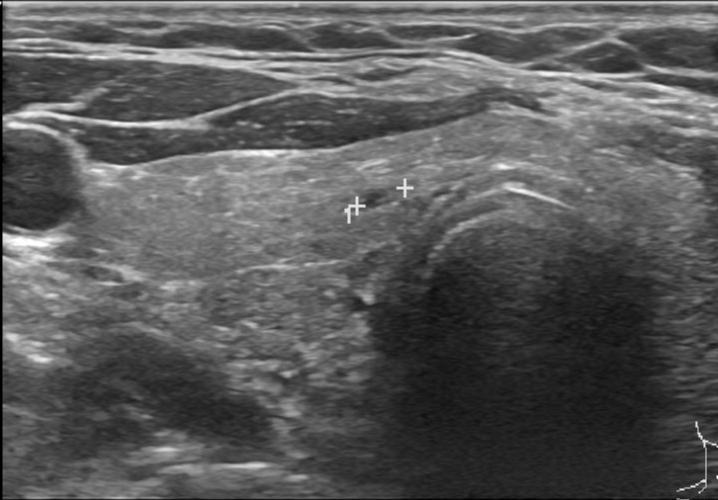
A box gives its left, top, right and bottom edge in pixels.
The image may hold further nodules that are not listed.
B-mode thyroid ultrasound.
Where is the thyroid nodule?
At [362, 184, 402, 217].
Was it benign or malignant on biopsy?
Benign on biopsy.